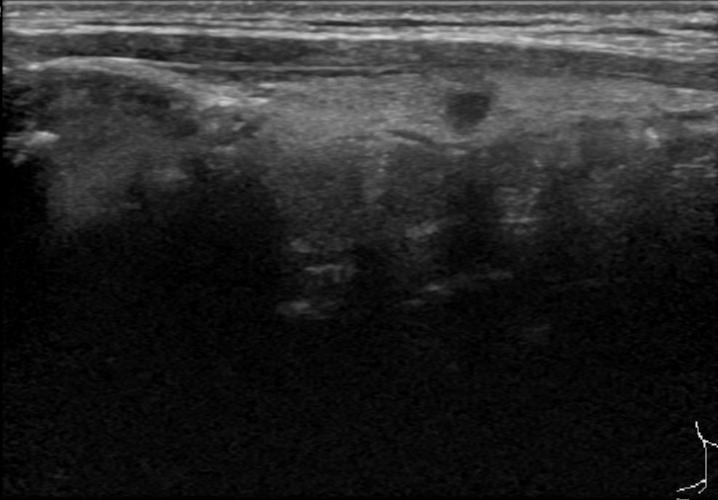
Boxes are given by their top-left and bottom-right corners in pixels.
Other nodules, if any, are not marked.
Neck ultrasound showing the thyroid, grey scale.
Ultrasound: A nodule lies at (435,80) to (499,135).
Biopsy: Malignant nodule.